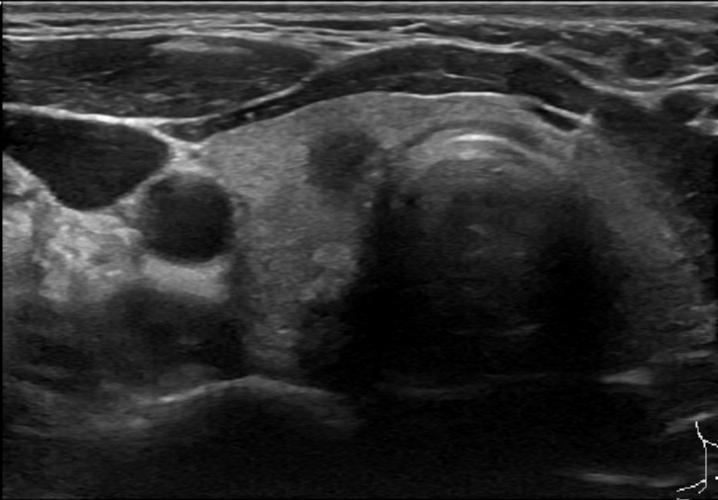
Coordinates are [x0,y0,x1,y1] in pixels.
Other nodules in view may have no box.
B-mode thyroid ultrasound.
Findings: A thyroid nodule is seen at [296,115,390,210]. It spans about an eighth of the image width.
Pathology: Malignant nodule.